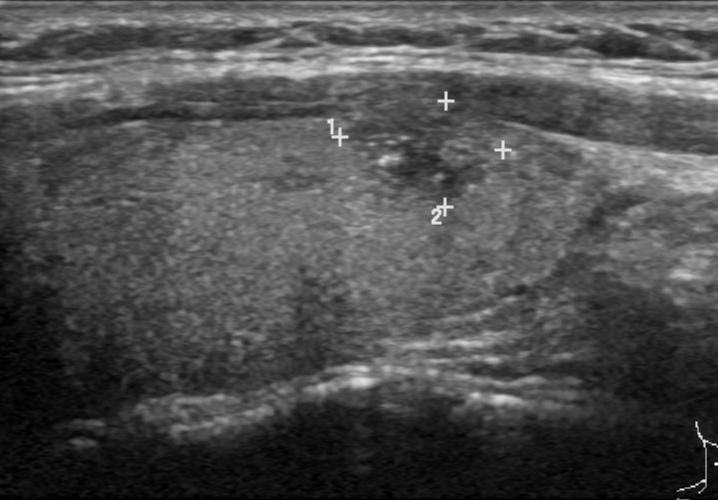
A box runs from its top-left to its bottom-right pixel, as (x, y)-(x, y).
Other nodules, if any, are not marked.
Ultrasound of the thyroid gland, two-dimensional grey-scale view.
nodule box: (345, 105)-(498, 206)
biopsy: malignant